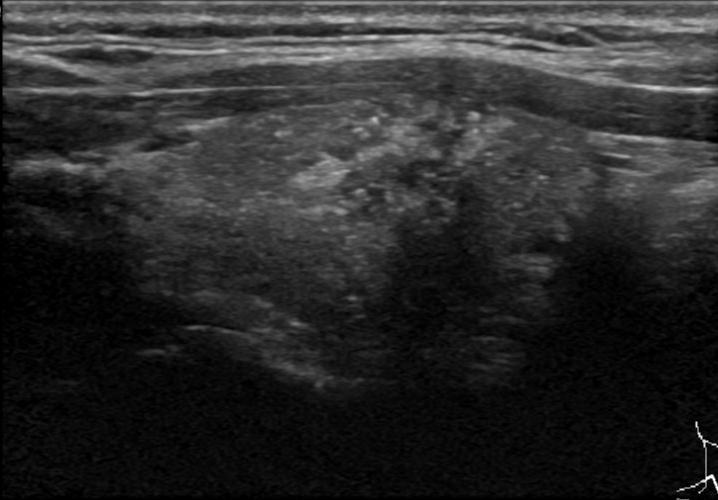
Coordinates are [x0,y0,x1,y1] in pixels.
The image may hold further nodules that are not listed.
Neck ultrasound showing the thyroid, grey scale.
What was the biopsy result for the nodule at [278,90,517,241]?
Malignant on biopsy.